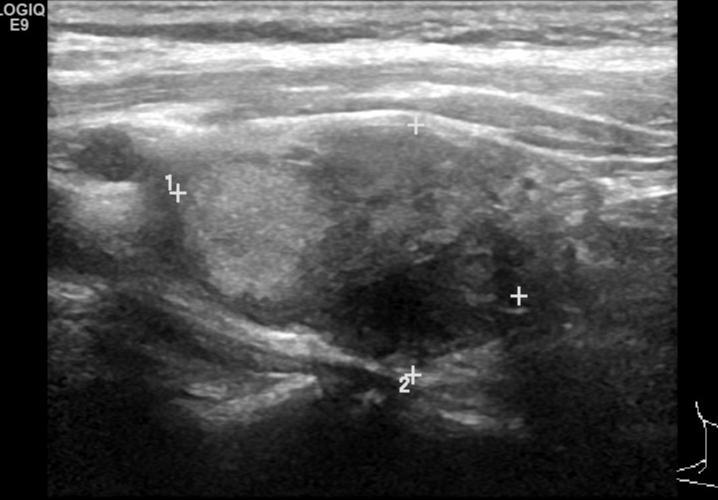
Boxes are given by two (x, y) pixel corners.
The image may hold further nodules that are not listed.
Still image from a thyroid ultrasound examination.
A thyroid nodule occupies (175, 130)-(523, 366). Its width is about half of the image's. Malignant on biopsy.